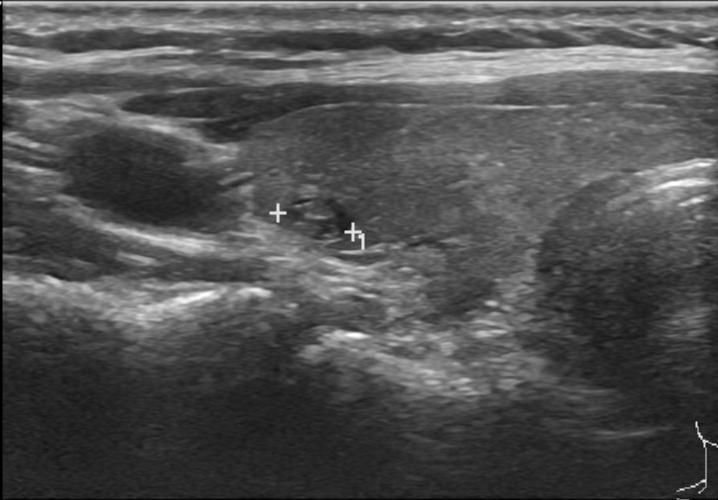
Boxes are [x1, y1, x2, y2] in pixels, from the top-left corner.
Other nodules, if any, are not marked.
Neck ultrasound showing the thyroid, grey scale.
A benign thyroid nodule, confirmed by biopsy, at [283, 181, 346, 252].